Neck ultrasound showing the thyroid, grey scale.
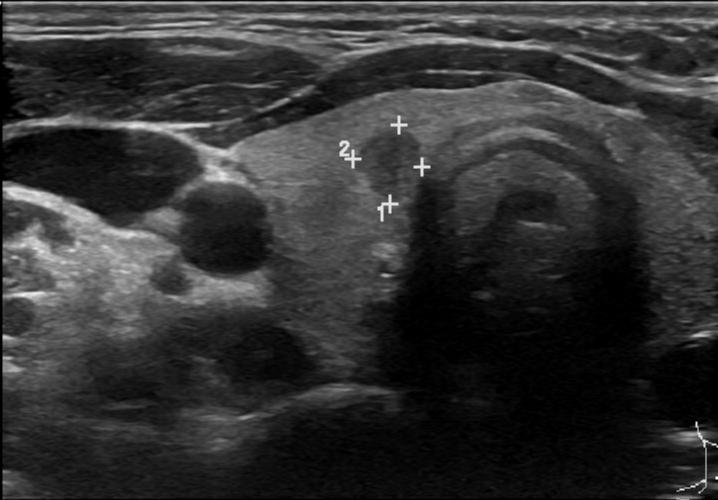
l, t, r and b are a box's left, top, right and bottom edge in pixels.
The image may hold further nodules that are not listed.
Ultrasound: A nodule lies at (l=357, t=126, r=416, b=204).
Biopsy: Malignant.